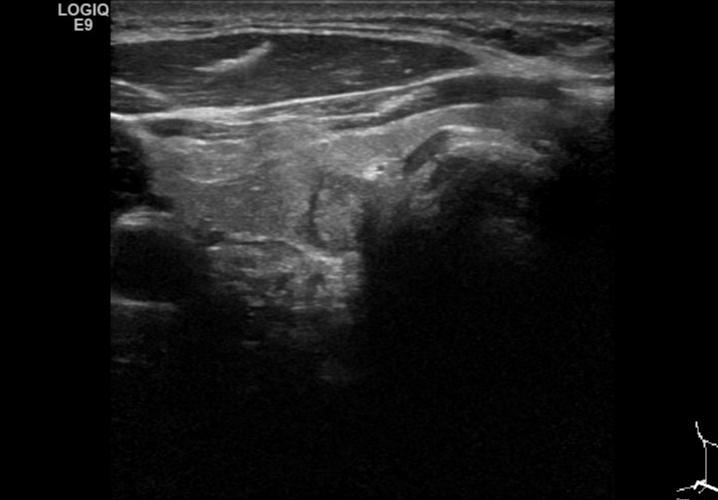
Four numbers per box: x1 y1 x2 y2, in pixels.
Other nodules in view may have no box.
This is a B-mode ultrasound image of the thyroid gland.
Finding: Thyroid nodule at (290 155 377 267).
Outcome: Malignant nodule.